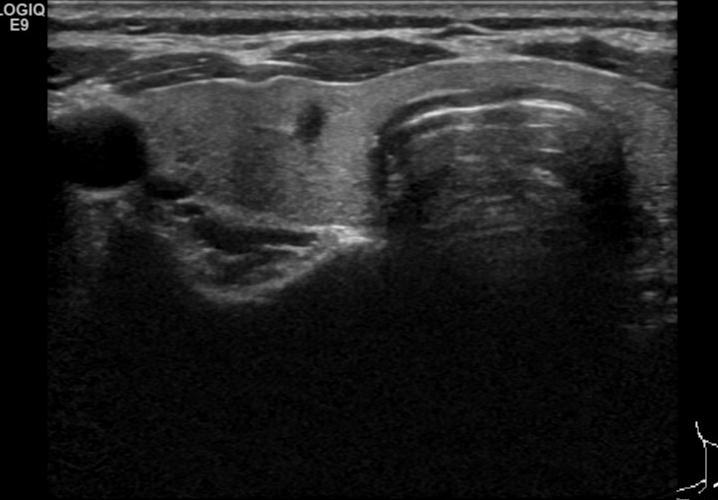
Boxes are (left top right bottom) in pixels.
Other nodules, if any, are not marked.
This is a B-mode ultrasound image of the thyroid gland.
Biopsy-proven malignant nodule at (284 90 337 153).